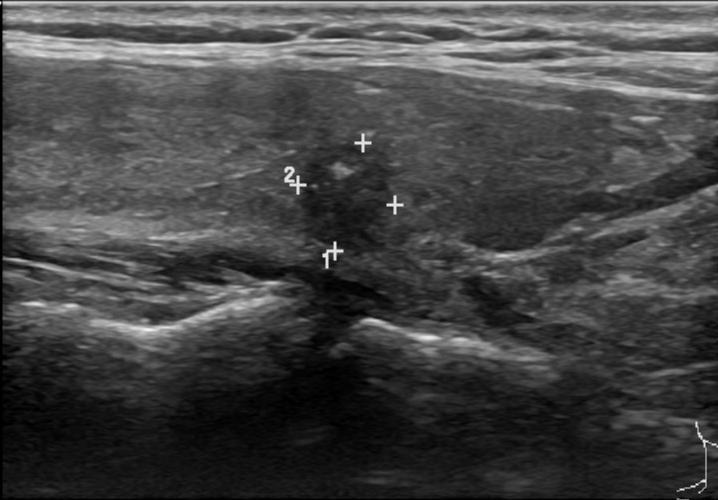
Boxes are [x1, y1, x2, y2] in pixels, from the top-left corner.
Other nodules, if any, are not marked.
Thyroid sonogram, B-mode.
{"nodules": [{"box": [303, 145, 388, 250]}], "biopsy": "malignant"}